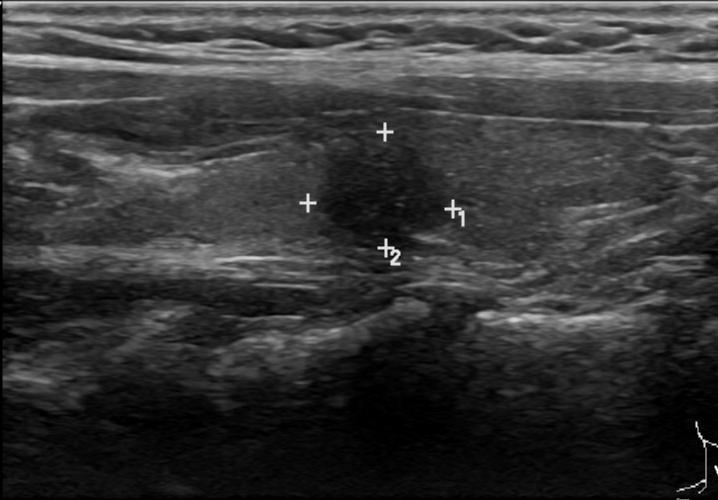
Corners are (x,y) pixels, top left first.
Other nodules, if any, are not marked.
Thyroid sonogram, B-mode.
Malignant nodule (biopsy-confirmed): (314,134) to (450,238). It spans about a fifth of the image width.